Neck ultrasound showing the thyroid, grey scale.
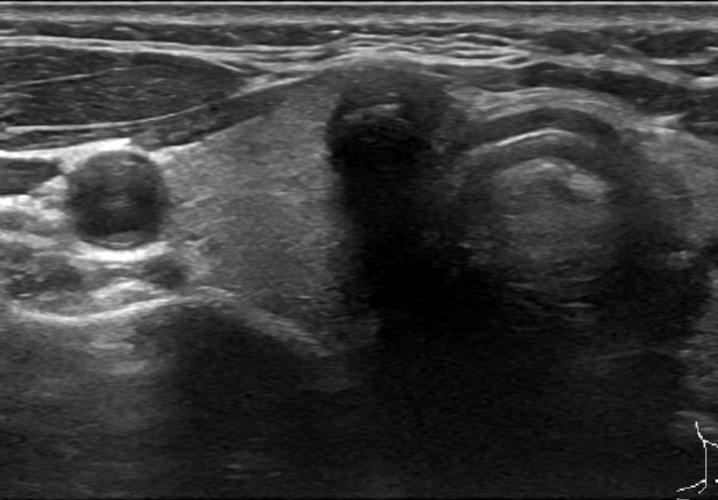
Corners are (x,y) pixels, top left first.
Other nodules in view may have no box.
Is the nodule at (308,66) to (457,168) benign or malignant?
Biopsy showed a malignant nodule.